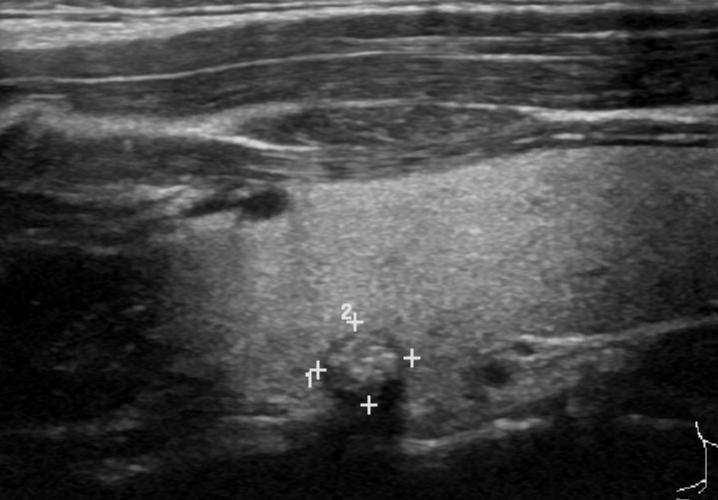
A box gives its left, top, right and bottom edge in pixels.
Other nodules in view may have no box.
Thyroid sonogram, B-mode.
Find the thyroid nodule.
[316, 329, 406, 401]
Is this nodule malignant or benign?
Malignant on biopsy.